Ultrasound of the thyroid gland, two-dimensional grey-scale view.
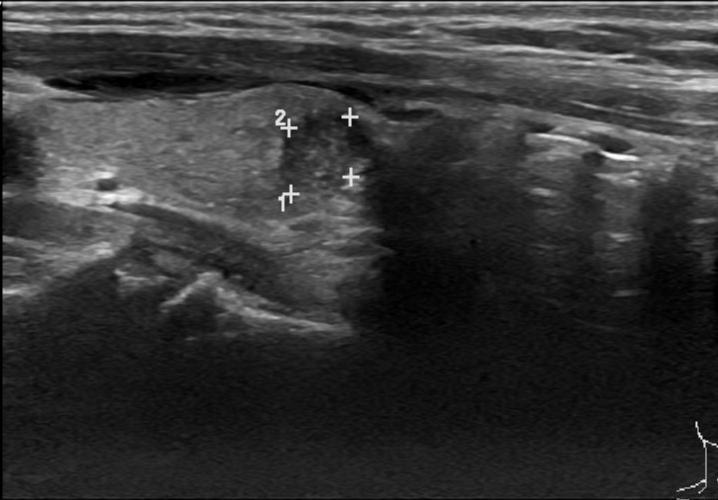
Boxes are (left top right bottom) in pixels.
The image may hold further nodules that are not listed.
Findings: The nodule is at (285 100 358 195).
Pathology: Malignant nodule.